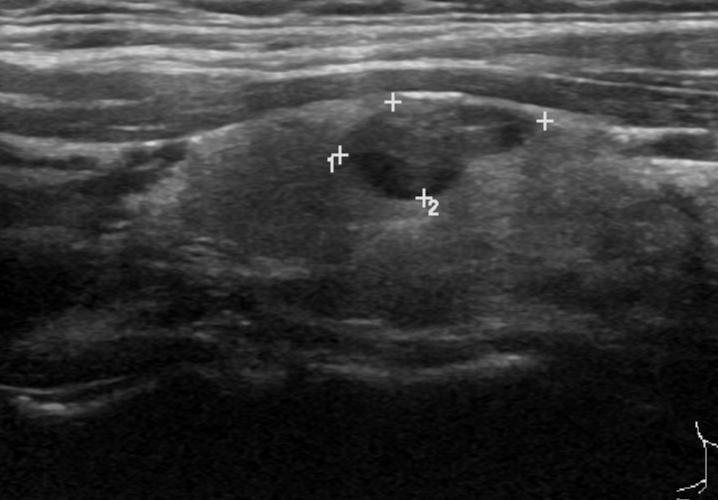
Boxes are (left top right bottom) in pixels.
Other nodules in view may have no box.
This is a B-mode ultrasound image of the thyroid gland.
Finding: The nodule is at (345 106 540 194).
Outcome: Malignant.